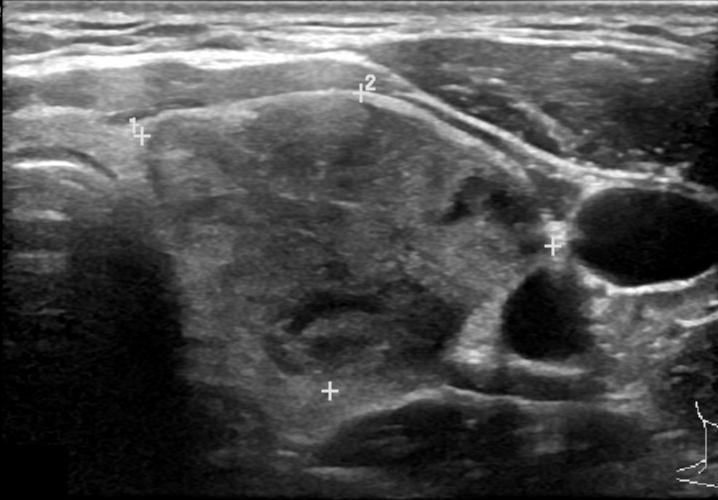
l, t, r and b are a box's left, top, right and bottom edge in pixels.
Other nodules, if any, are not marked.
Grey-scale thyroid ultrasound image.
Findings: A thyroid nodule is seen at (l=139, t=88, r=546, b=392). It spans about three fifths of the image width.
Pathology: Malignant nodule.